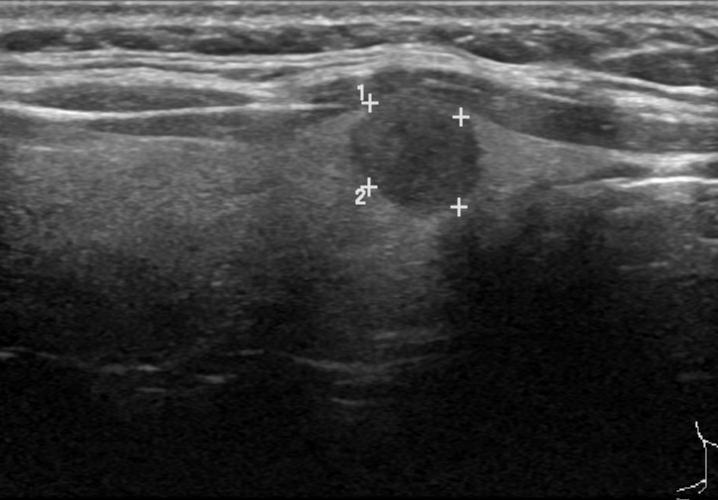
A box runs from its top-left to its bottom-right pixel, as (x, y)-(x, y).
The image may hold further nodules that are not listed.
B-mode thyroid ultrasound.
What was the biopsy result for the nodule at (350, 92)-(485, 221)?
It was malignant on biopsy.